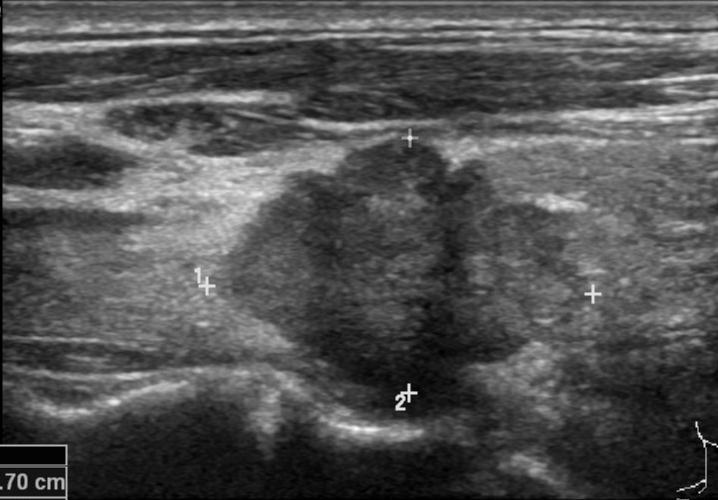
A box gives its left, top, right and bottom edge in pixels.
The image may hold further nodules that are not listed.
Ultrasound of the thyroid gland, two-dimensional grey-scale view.
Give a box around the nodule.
The nodule is at [219, 134, 575, 395].
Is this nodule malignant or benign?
It was malignant on biopsy.